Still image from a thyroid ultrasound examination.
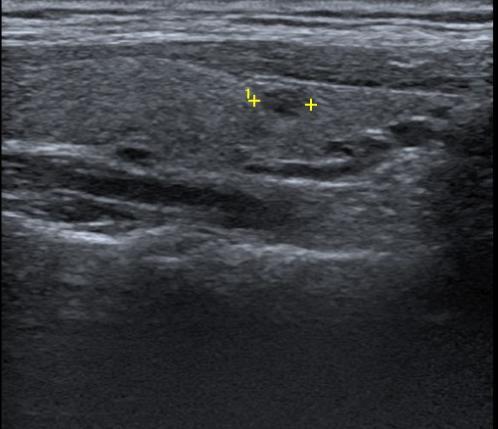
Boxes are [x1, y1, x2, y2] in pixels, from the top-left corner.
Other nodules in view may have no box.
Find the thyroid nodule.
At [259, 82, 306, 119].
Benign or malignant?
Benign on biopsy.